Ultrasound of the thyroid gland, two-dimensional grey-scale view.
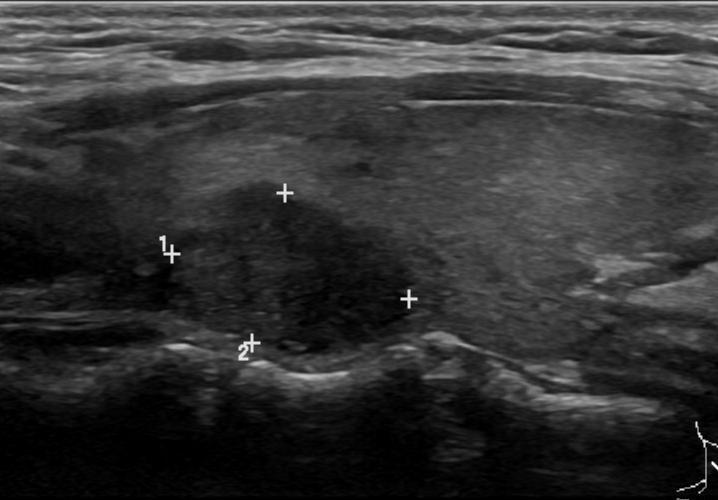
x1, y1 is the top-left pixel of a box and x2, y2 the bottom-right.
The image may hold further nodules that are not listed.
Finding: A thyroid nodule is seen at (x1=171 y1=179 x2=425 y2=361). It spans about a third of the image width.
Outcome: Malignant.